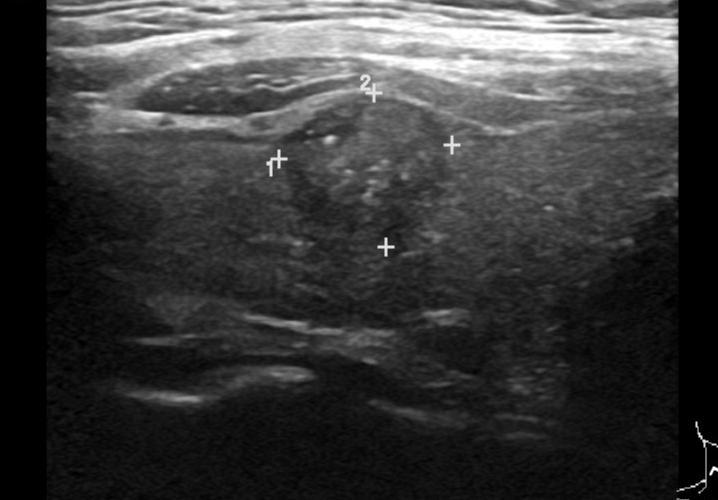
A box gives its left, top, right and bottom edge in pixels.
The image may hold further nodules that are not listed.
B-mode thyroid ultrasound.
{"nodules": [{"box": [281, 95, 452, 240]}], "biopsy": "malignant"}